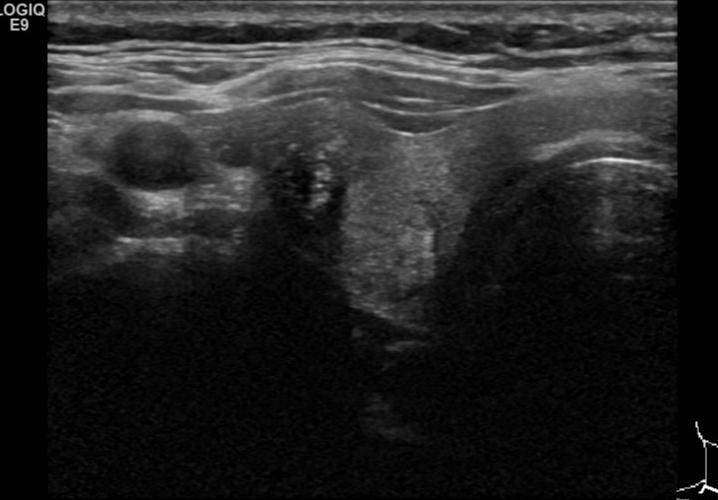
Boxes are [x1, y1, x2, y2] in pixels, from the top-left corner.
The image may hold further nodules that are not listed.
Grey-scale thyroid ultrasound image.
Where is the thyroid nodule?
[251, 102, 366, 254]
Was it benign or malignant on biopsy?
Malignant.